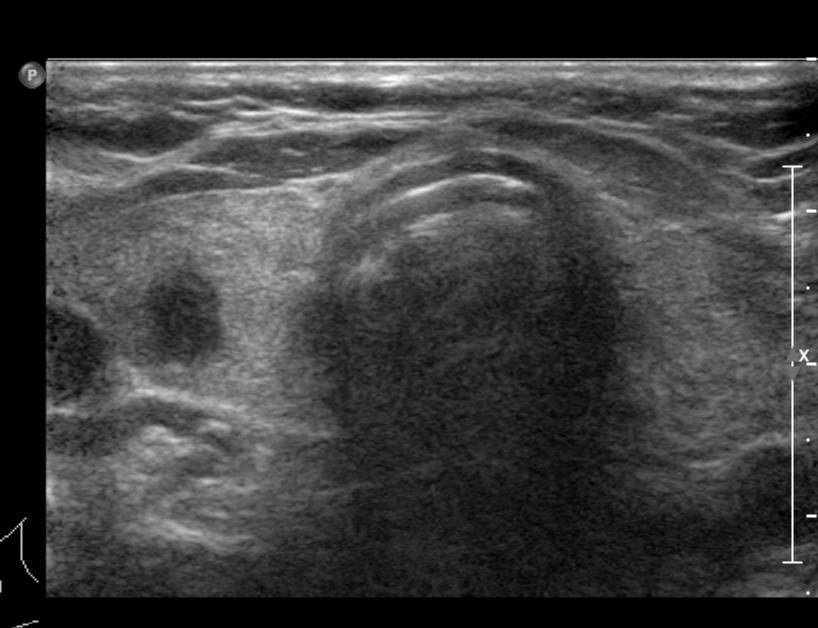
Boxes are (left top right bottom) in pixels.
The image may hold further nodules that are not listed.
Still image from a thyroid ultrasound examination.
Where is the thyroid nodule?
The nodule is at (131 263 234 380).
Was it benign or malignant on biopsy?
Malignant on biopsy.